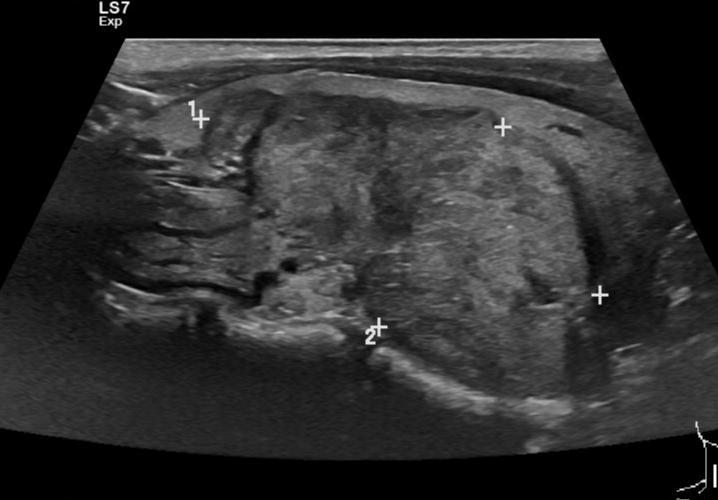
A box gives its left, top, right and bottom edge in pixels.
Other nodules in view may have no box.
Grey-scale thyroid ultrasound image.
A nodule lies at [204, 84, 610, 332]. Malignant on biopsy.